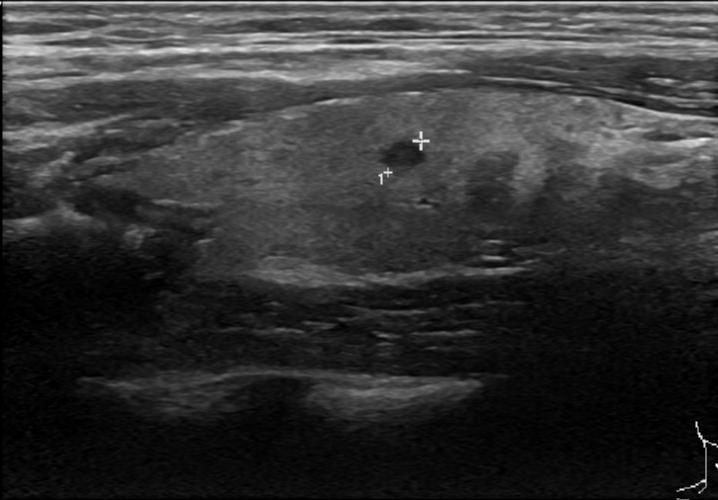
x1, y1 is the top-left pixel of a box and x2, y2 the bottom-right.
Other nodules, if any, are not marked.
Thyroid sonogram, B-mode.
biopsy: benign
nodule box: (x1=374 y1=138 x2=422 y2=167)